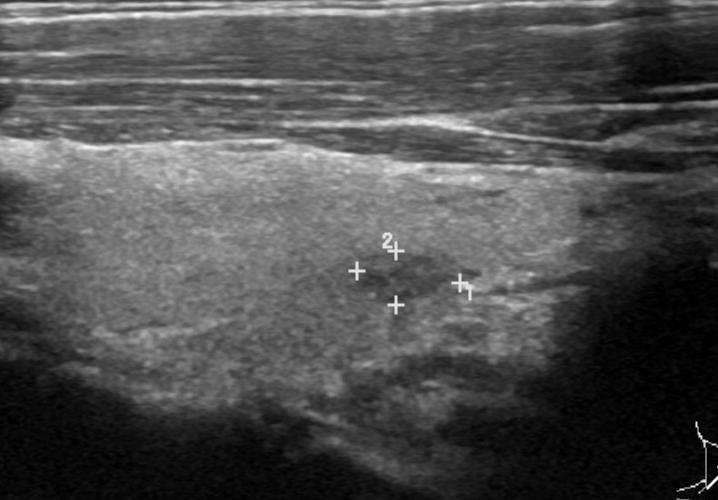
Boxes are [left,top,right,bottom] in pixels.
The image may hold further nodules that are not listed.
Thyroid sonogram, B-mode.
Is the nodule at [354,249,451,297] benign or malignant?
Benign.